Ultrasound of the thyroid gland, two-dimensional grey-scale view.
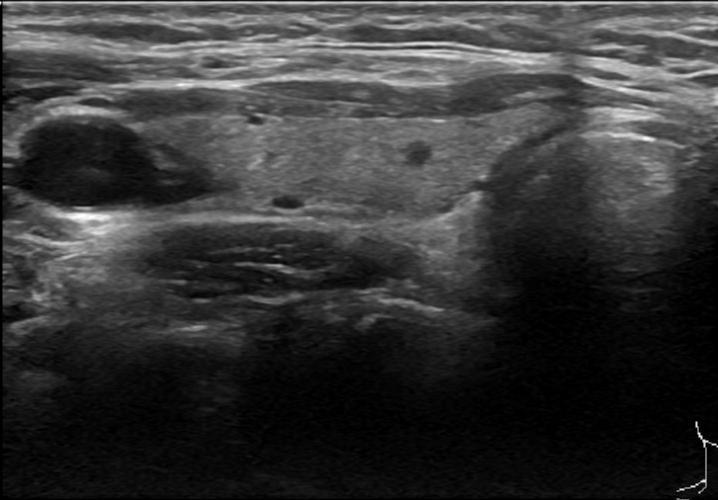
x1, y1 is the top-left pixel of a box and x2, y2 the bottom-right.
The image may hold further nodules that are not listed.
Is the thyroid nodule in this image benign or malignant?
Biopsy showed a benign nodule.
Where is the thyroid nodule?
At (x1=396 y1=138 x2=436 y2=178).